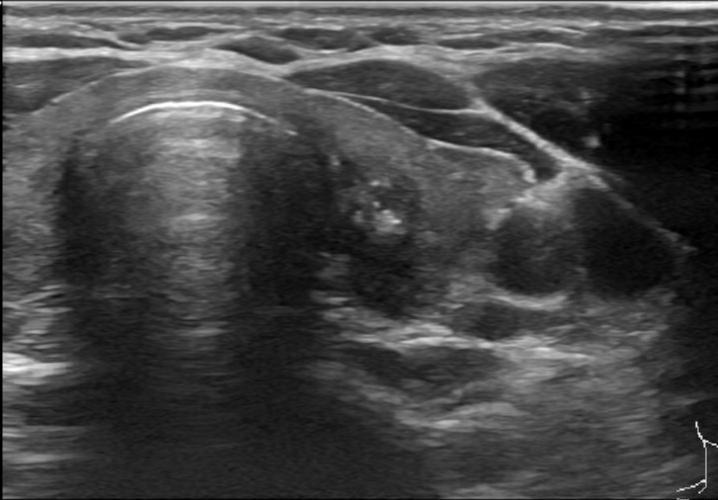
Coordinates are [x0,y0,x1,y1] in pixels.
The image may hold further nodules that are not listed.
Ultrasound of the thyroid gland, two-dimensional grey-scale view.
{"nodules": [{"box": [330,149,433,254]}], "biopsy": "malignant"}